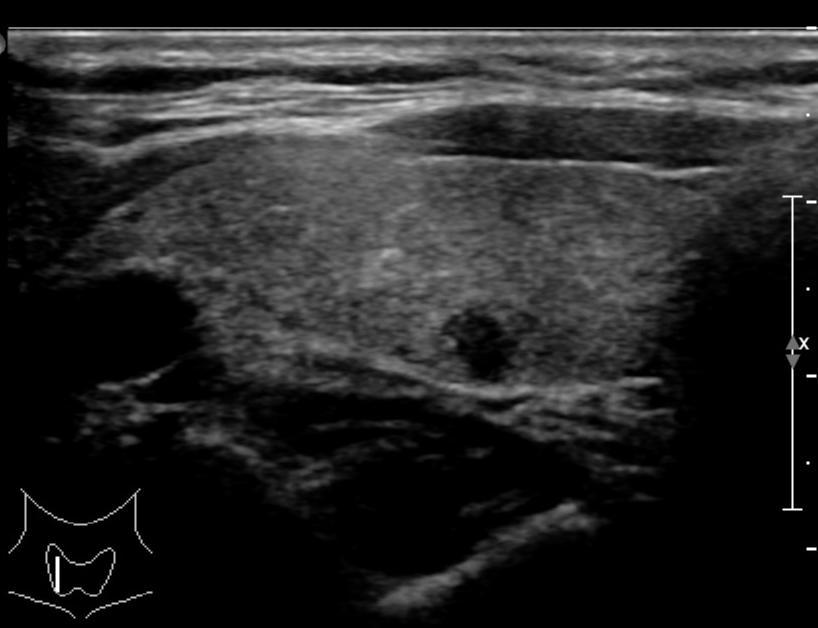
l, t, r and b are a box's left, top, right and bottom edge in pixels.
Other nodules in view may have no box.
B-mode thyroid ultrasound.
nodule box: (l=435, t=294, r=533, b=393)
biopsy: malignant